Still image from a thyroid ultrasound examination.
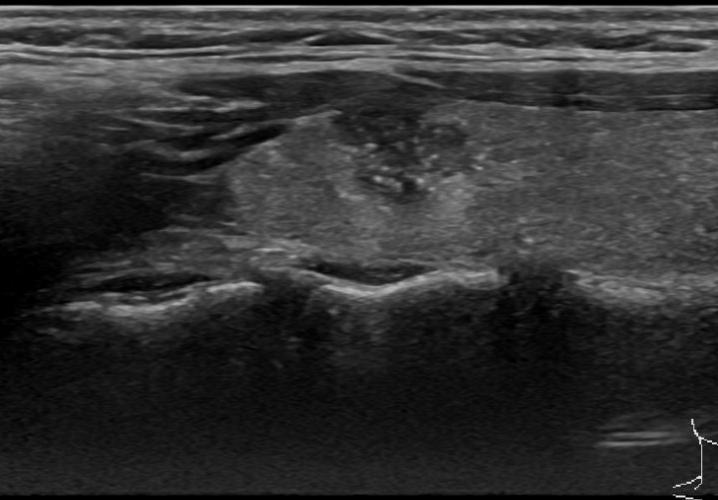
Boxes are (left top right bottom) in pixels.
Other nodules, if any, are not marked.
At (315 94 475 209) there is a thyroid nodule that proved malignant on biopsy.